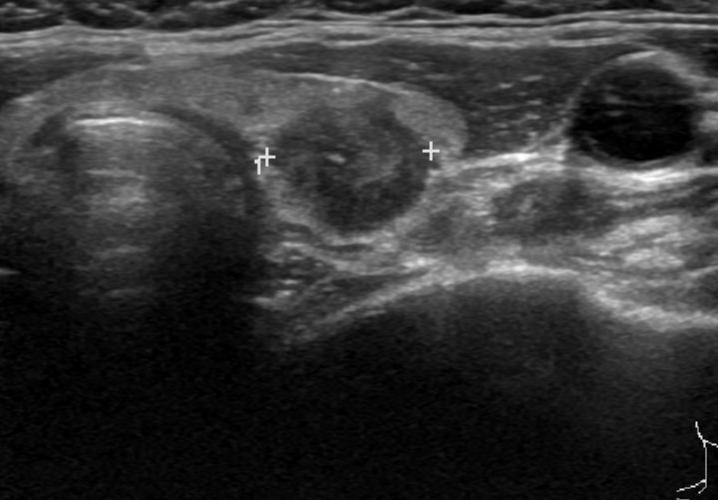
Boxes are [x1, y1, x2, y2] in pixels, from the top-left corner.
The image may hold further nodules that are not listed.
This is a B-mode ultrasound image of the thyroid gland.
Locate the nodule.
[269, 94, 436, 238]
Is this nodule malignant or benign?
Malignant.